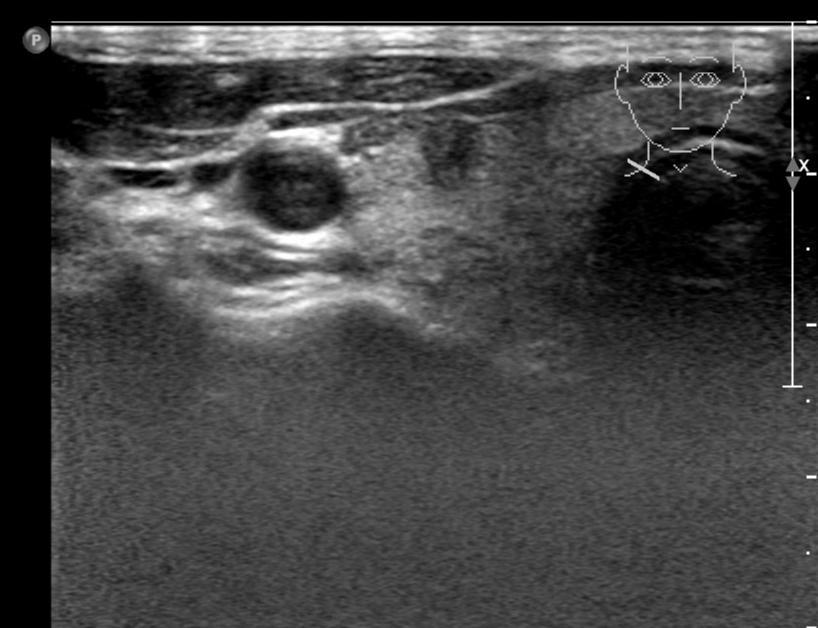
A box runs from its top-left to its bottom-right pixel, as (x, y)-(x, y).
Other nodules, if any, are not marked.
B-mode thyroid ultrasound.
Nodule: (407, 113)-(497, 193)
Biopsy result: malignant